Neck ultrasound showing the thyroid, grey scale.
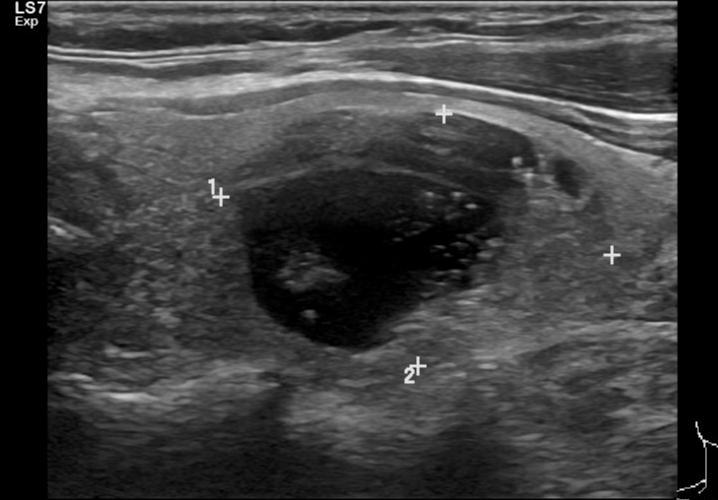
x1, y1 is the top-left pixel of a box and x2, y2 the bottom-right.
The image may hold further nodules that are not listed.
At (x1=232 y1=108 x2=606 y2=357) there is a thyroid nodule that proved benign on biopsy.